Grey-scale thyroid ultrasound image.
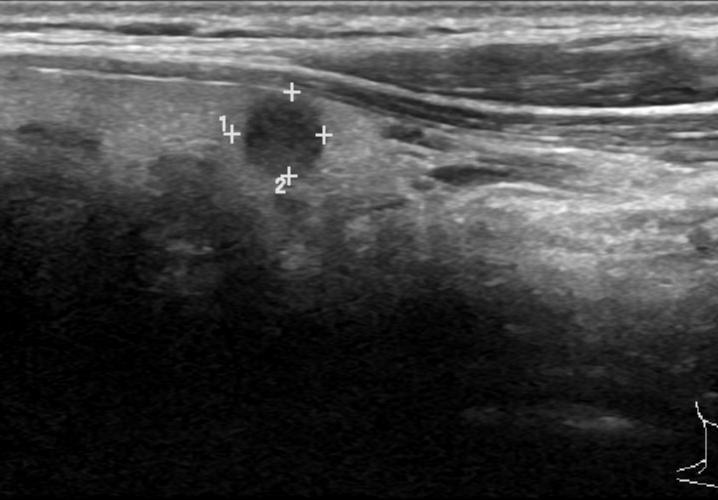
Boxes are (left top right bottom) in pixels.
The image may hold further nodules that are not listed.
Ultrasound: A nodule lies at (237 87 319 171).
Biopsy: Malignant nodule.